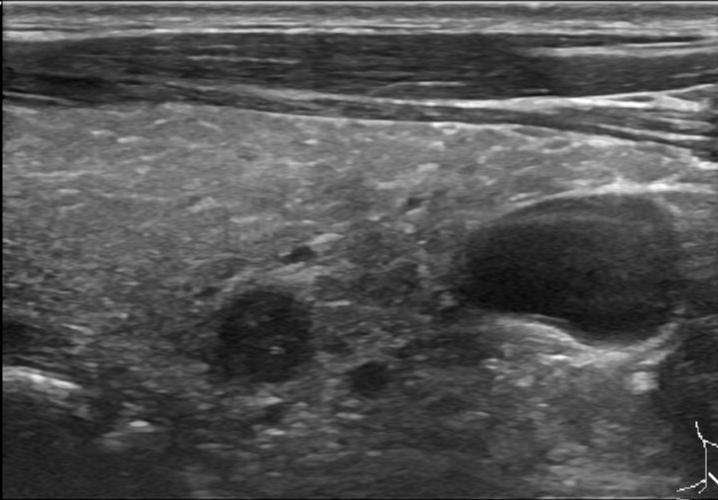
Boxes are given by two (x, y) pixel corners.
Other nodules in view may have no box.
Still image from a thyroid ultrasound examination.
A nodule lies at (204, 275)-(328, 400). Malignant on biopsy.